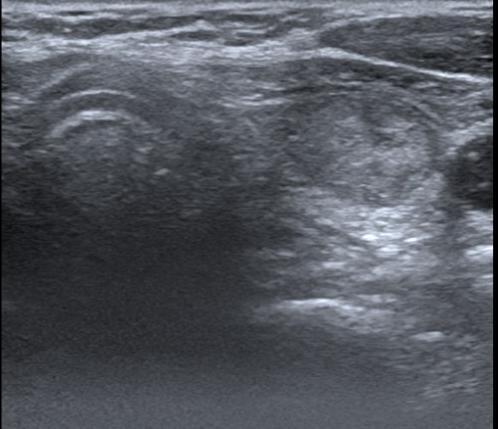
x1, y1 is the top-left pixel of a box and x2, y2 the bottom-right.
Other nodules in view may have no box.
B-mode ultrasound of the thyroid.
Finding: A thyroid nodule occupies (x1=271 y1=67 x2=452 y2=210).
Outcome: Malignant nodule.